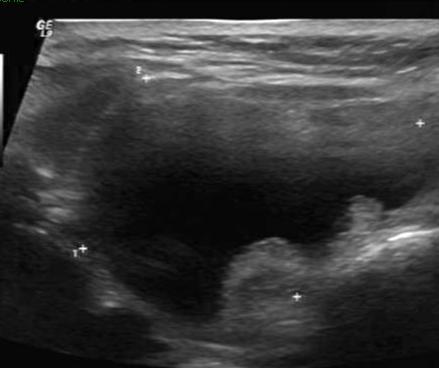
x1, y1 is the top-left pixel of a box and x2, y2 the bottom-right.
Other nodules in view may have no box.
Thyroid sonogram, B-mode.
Ultrasound: Thyroid nodule at (x1=88 y1=58 x2=428 y2=324).
Biopsy: Benign nodule.